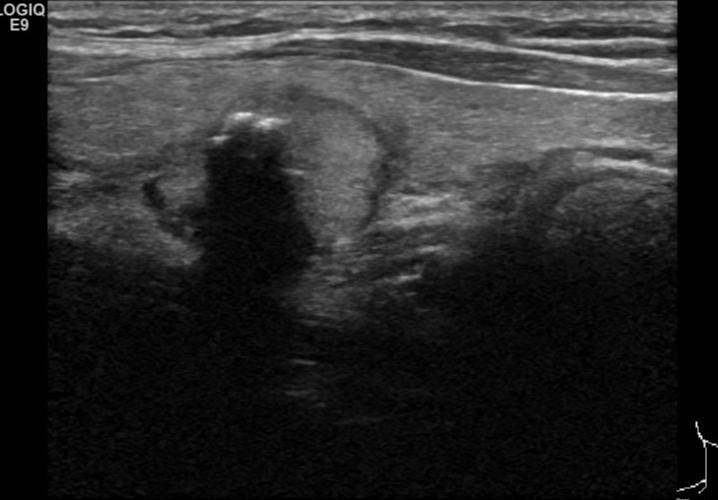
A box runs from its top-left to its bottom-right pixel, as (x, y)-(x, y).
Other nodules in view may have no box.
B-mode thyroid ultrasound.
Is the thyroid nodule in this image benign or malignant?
It was malignant on biopsy.
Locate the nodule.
The nodule is at (140, 75)-(403, 297).